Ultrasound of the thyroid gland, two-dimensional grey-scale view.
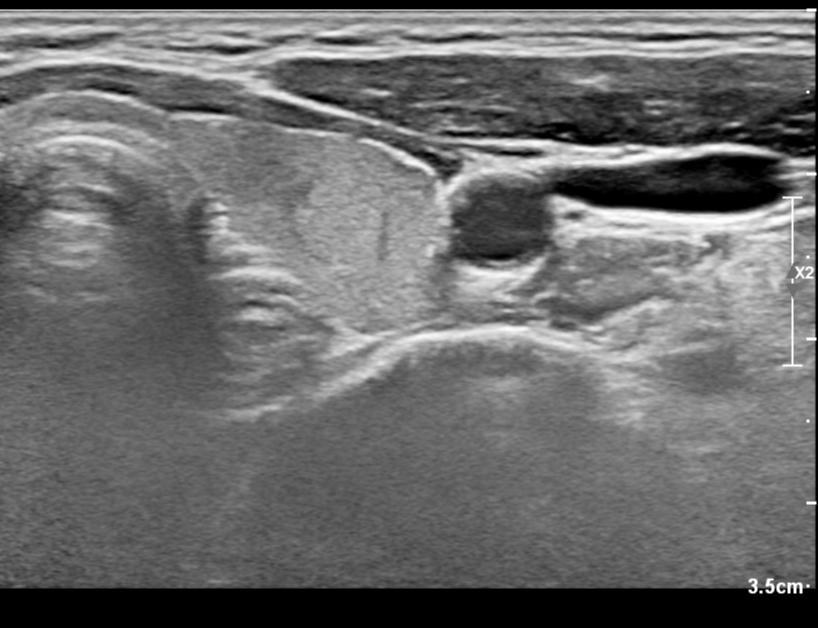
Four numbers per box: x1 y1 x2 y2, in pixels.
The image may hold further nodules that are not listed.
The nodule is at (280 169 401 277). Its width is about a sixth of the image's. It was benign on biopsy.